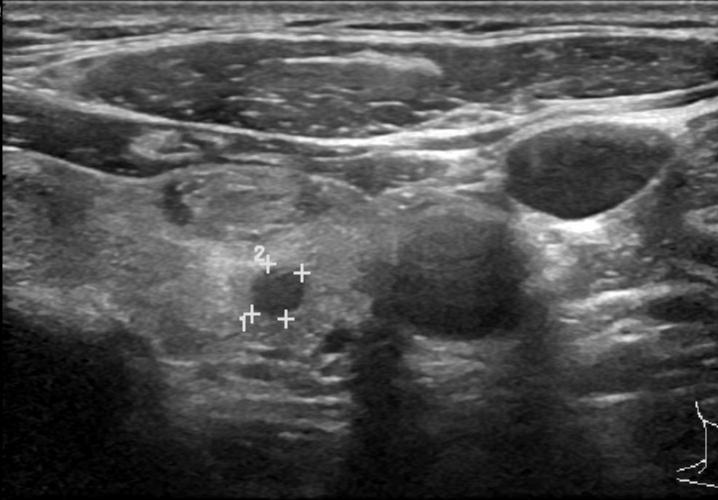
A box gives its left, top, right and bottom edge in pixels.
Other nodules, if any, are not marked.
B-mode thyroid ultrasound.
At [248, 267, 308, 321] there is a thyroid nodule that proved malignant on biopsy.